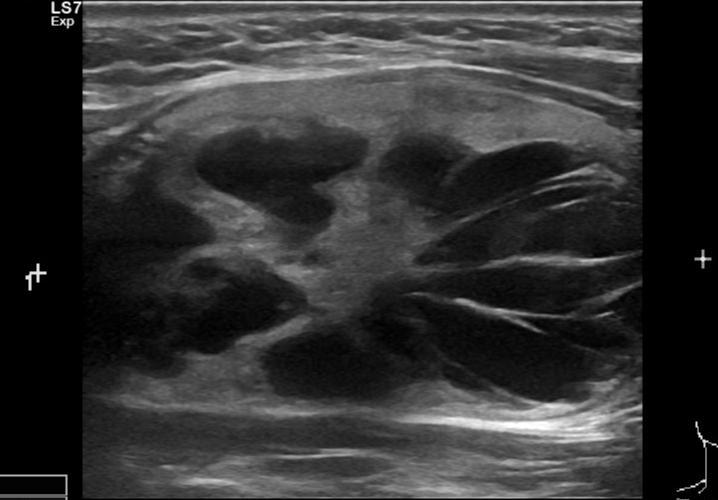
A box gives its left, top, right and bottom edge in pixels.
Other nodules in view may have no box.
B-mode ultrasound of the thyroid.
The nodule is at [98, 79, 633, 424]. Benign on biopsy.